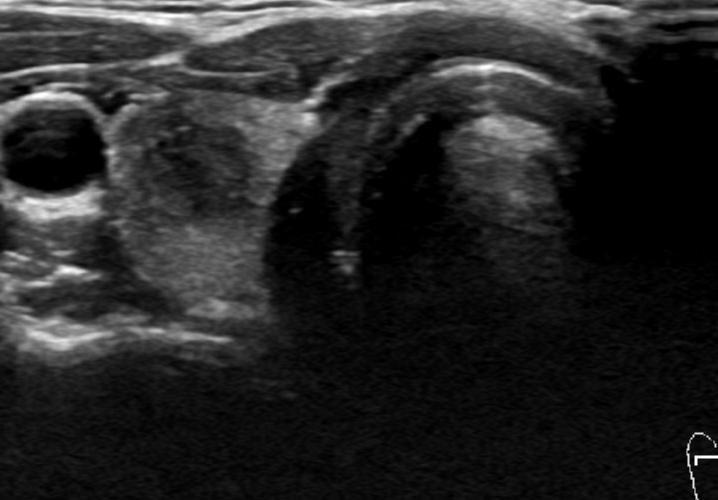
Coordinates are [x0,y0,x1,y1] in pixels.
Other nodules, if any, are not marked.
Still image from a thyroid ultrasound examination.
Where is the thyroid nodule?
The nodule is at [132,103,261,230].
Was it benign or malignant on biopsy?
Biopsy showed a malignant nodule.